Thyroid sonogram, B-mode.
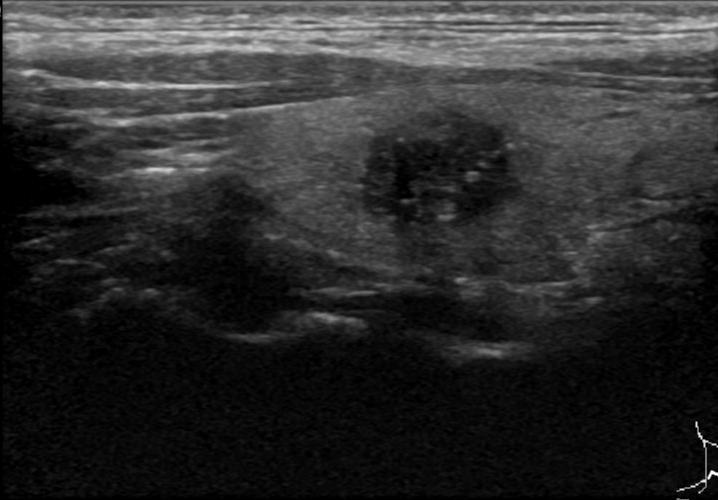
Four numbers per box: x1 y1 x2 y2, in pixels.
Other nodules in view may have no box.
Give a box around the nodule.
(355 101 528 242)
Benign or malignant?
Malignant on biopsy.